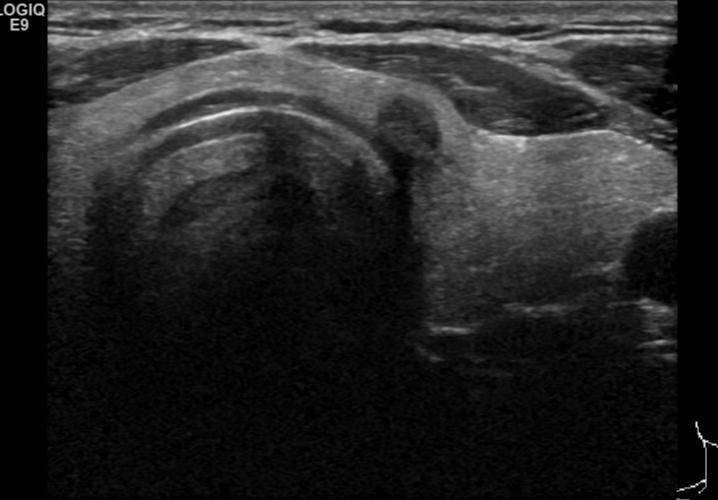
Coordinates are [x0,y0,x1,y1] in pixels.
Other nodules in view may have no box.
This is a B-mode ultrasound image of the thyroid gland.
Findings: A thyroid nodule is seen at [366,82,453,191]. Its width is about an eighth of the image's.
Pathology: Malignant nodule.